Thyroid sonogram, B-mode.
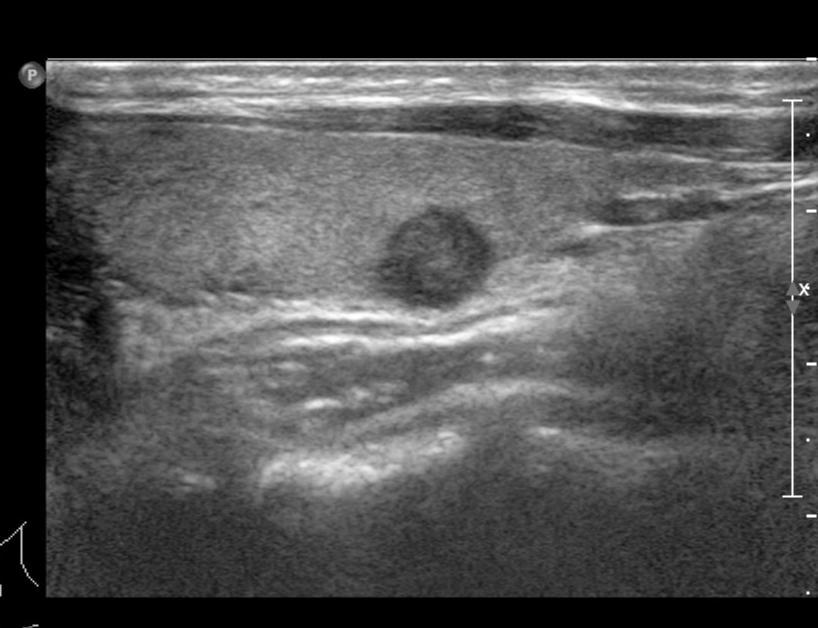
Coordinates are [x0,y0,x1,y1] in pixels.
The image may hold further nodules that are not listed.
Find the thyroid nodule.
At [372,198,493,328].
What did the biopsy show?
Malignant on biopsy.